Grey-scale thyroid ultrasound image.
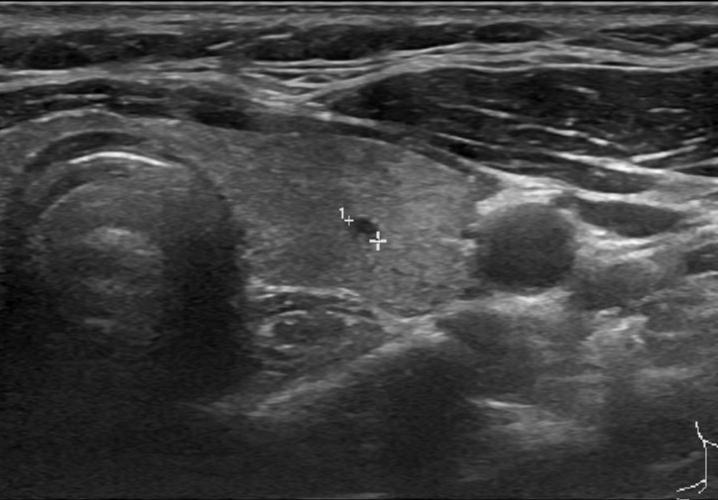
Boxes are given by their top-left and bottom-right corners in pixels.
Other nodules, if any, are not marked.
Location: (353,211) to (370,238)
Pathology: benign